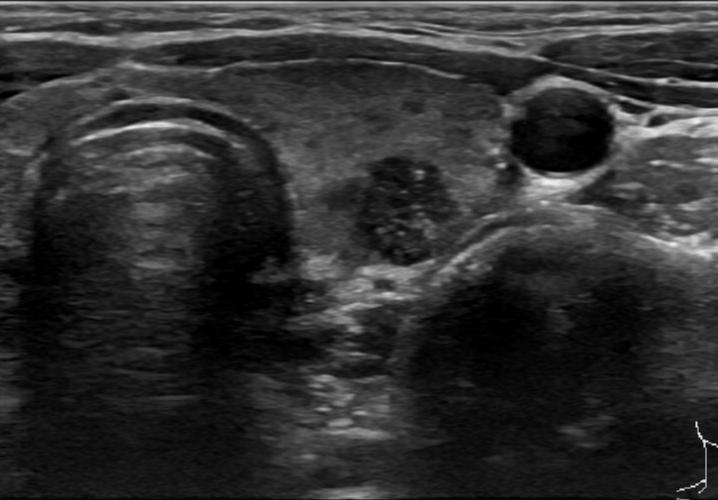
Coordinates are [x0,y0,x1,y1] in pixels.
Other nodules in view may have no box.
Thyroid sonogram, B-mode.
Findings: A thyroid nodule is seen at [313,152,469,274].
Pathology: Malignant.